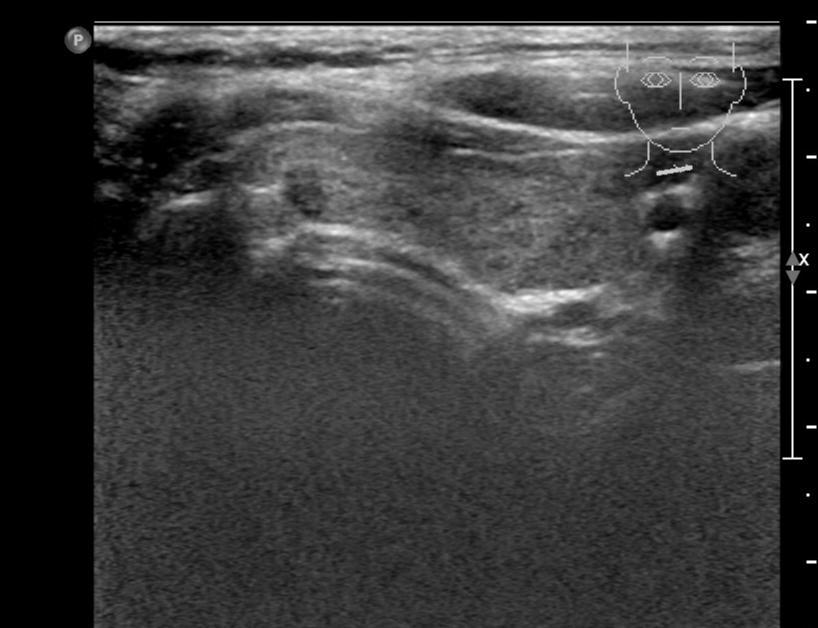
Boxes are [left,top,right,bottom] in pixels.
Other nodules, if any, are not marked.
Neck ultrasound showing the thyroid, grey scale.
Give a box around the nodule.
[275,156,330,217]
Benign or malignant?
Malignant on biopsy.